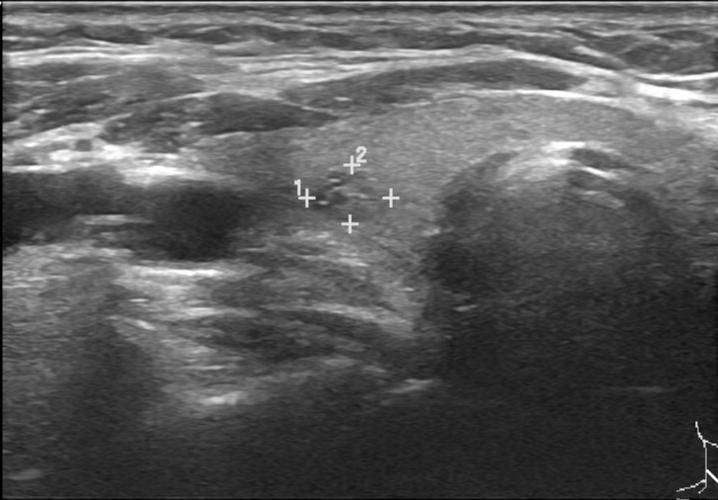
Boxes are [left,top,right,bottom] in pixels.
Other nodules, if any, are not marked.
B-mode ultrasound of the thyroid.
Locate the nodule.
[315,168,386,218]
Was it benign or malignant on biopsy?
Benign.